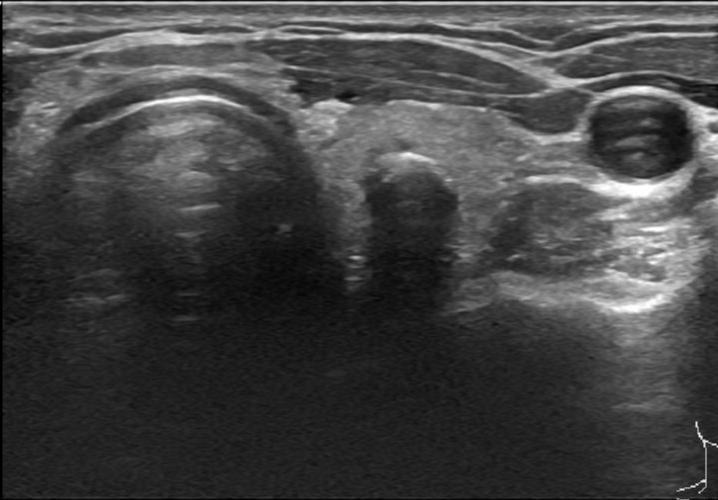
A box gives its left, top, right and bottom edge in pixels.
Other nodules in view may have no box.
Neck ultrasound showing the thyroid, grey scale.
Thyroid nodule at [352, 144, 464, 231]. Biopsy confirmed a malignant nodule.